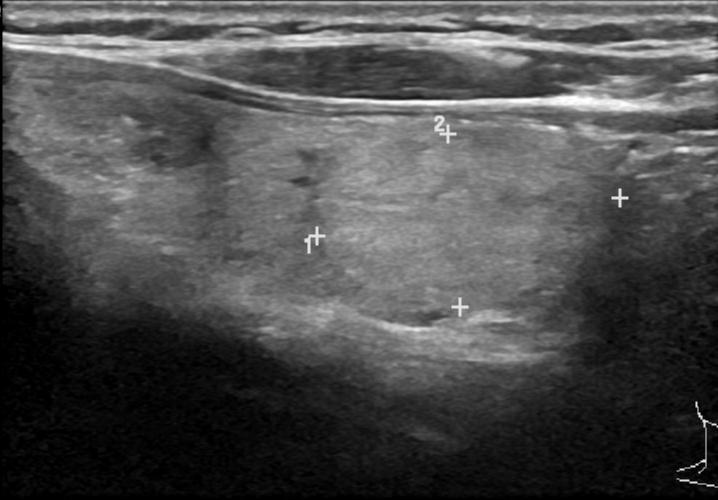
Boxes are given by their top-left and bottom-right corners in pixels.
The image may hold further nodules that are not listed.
B-mode thyroid ultrasound.
The nodule is at (316,122) to (627,314). Biopsy showed it to be benign.